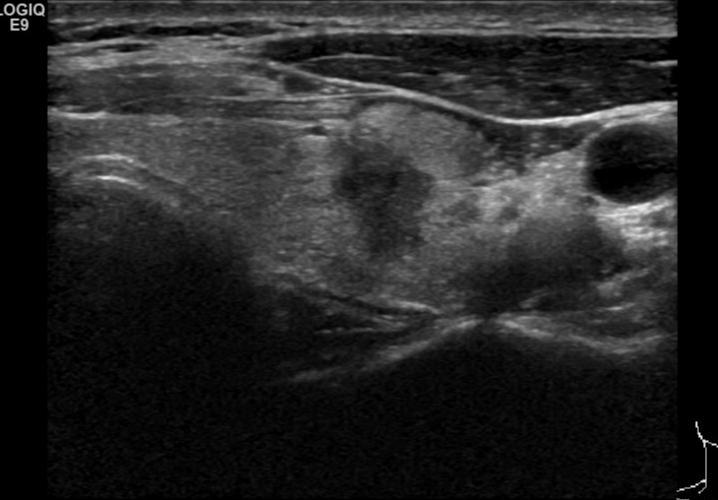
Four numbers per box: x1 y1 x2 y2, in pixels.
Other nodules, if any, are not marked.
This is a B-mode ultrasound image of the thyroid gland.
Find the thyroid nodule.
At (334 125 437 270).
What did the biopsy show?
Malignant on biopsy.